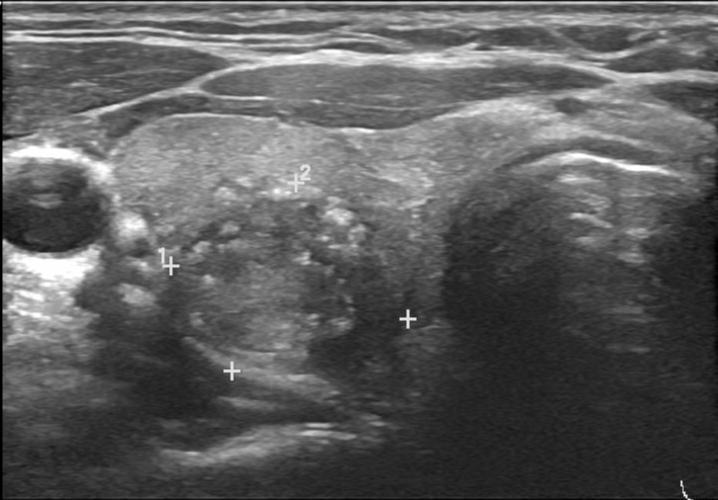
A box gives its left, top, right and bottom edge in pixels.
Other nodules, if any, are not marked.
Neck ultrasound showing the thyroid, grey scale.
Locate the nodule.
[168, 188, 394, 357]
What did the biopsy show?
Malignant on biopsy.